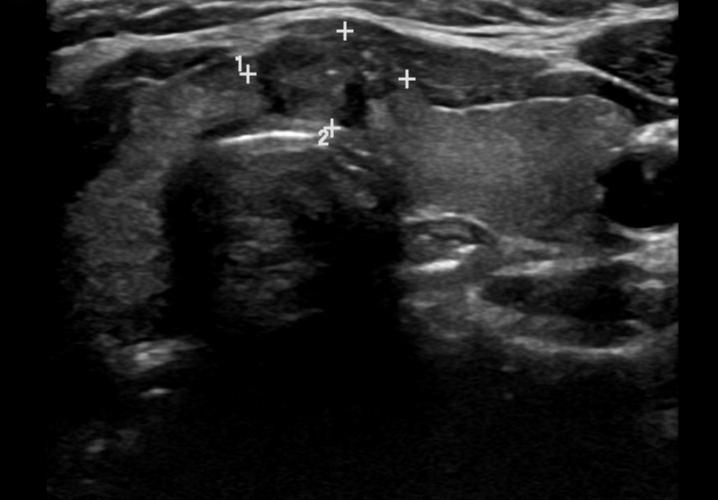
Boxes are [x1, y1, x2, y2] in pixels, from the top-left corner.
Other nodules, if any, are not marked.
Neck ultrasound showing the thyroid, grey scale.
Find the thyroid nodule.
The nodule is at [253, 29, 401, 122].
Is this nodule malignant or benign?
It was malignant on biopsy.